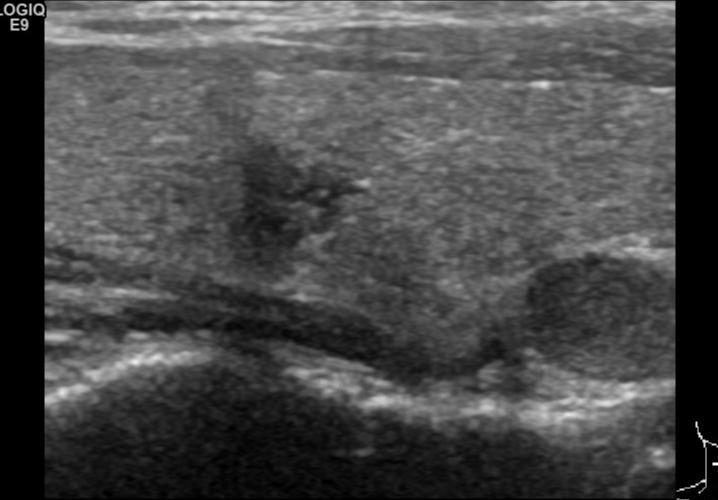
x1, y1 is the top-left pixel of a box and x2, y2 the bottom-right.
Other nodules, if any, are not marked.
Ultrasound of the thyroid gland, two-dimensional grey-scale view.
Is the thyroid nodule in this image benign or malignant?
Malignant on biopsy.
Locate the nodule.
(x1=219 y1=122 x2=373 y2=288)